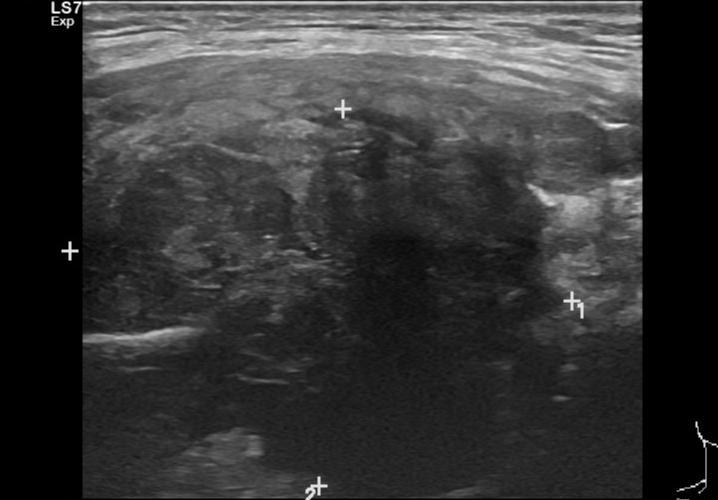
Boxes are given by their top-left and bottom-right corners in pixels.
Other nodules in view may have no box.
Neck ultrasound showing the thyroid, grey scale.
The nodule is at (99,106) to (562,481). Its width is about two thirds of the image's. Biopsy result: malignant.